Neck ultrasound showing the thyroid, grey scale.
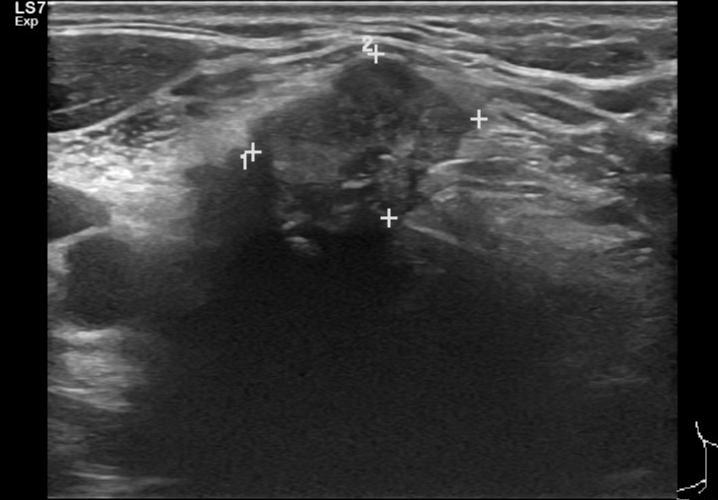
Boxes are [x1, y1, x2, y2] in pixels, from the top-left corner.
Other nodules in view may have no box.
{"nodules": [{"box": [253, 58, 470, 208]}], "biopsy": "malignant"}